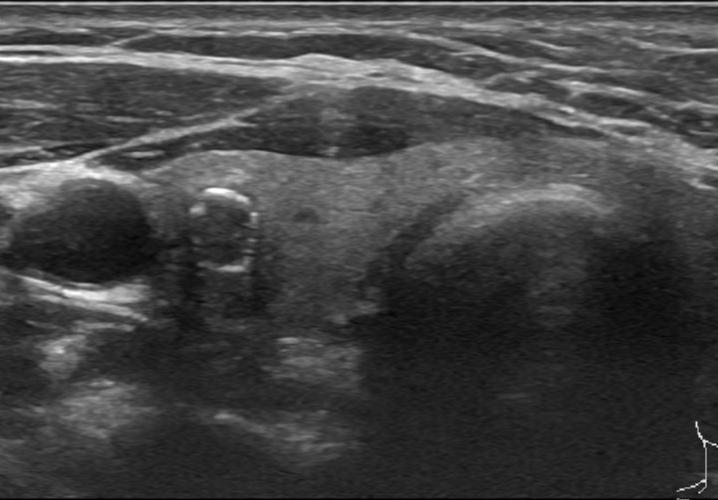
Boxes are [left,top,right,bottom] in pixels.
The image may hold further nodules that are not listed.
Neck ultrasound showing the thyroid, grey scale.
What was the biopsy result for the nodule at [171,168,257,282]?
Malignant.